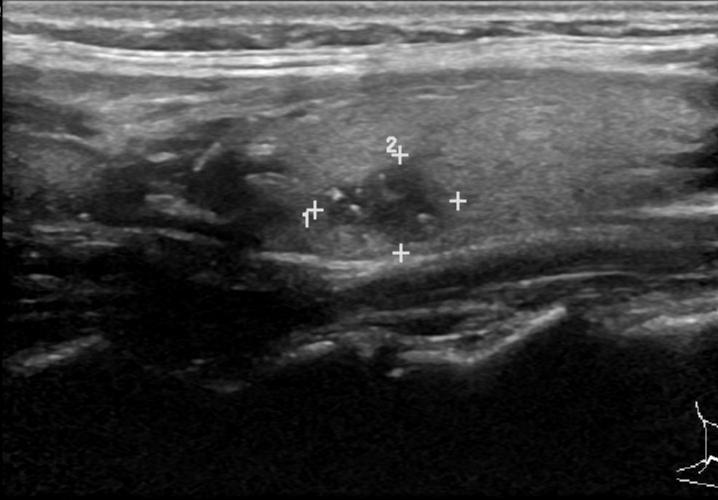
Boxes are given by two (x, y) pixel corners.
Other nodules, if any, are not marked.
Still image from a thyroid ultrasound examination.
Nodule: (318, 156)-(453, 246)
Biopsy result: malignant